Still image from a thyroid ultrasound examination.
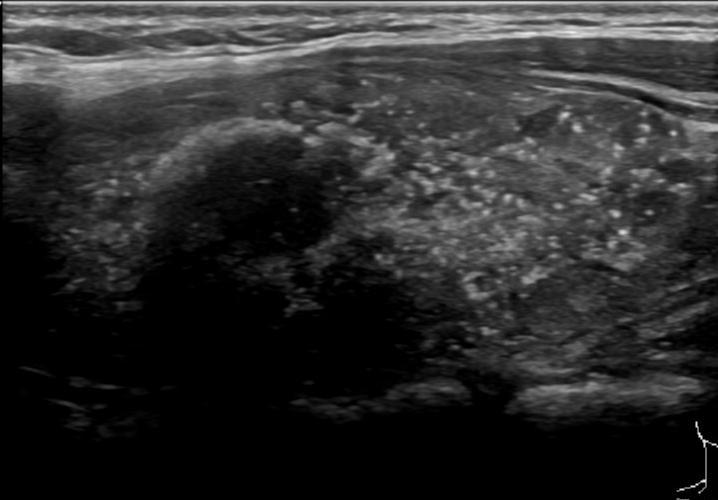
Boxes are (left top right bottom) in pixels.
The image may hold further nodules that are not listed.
Biopsy-proven malignant nodule at (81 100 612 406).